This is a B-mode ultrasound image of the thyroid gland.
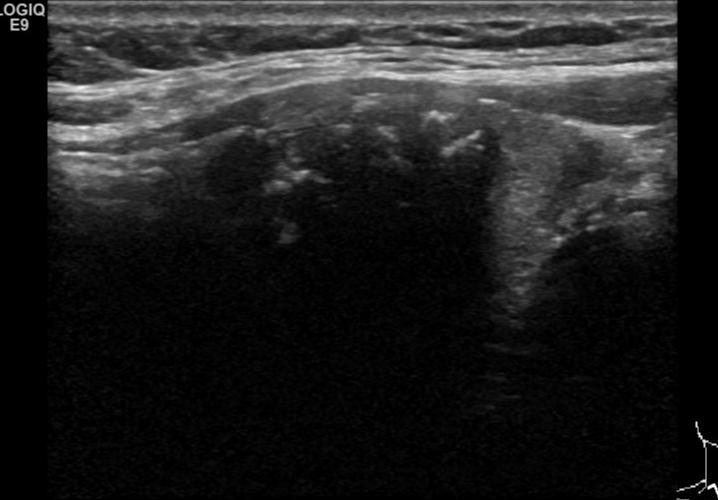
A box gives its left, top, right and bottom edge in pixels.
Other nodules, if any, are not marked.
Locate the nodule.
[204, 81, 506, 243]
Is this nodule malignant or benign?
Malignant on biopsy.